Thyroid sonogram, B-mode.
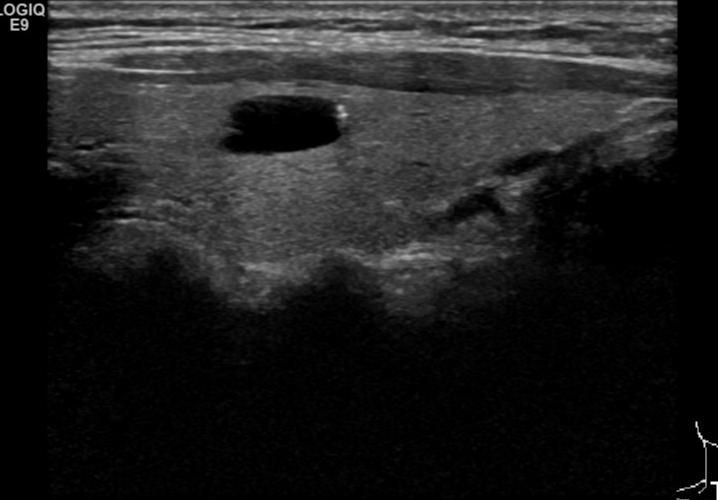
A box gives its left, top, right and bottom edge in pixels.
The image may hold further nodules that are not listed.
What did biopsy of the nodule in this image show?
Benign.
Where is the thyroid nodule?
The nodule is at [215, 87, 356, 170].